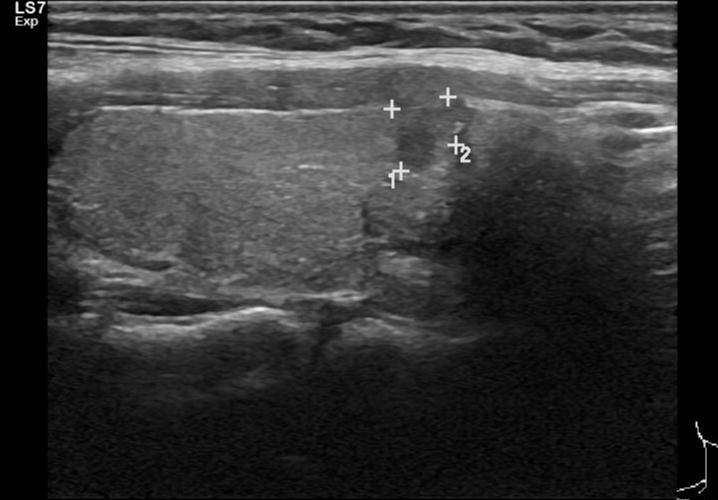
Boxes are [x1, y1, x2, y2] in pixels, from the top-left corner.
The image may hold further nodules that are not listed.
Still image from a thyroid ultrasound examination.
Biopsy result: malignant
Nodule: [389, 93, 468, 179]